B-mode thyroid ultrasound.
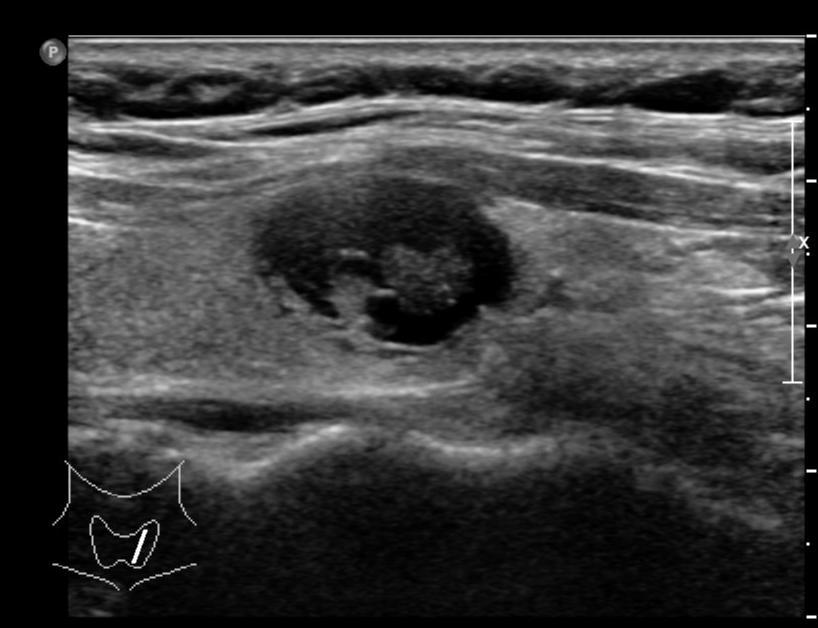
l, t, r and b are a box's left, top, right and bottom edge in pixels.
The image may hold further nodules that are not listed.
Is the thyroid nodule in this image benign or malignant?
Biopsy showed a benign nodule.
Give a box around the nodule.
The nodule is at (l=240, t=173, r=531, b=351).